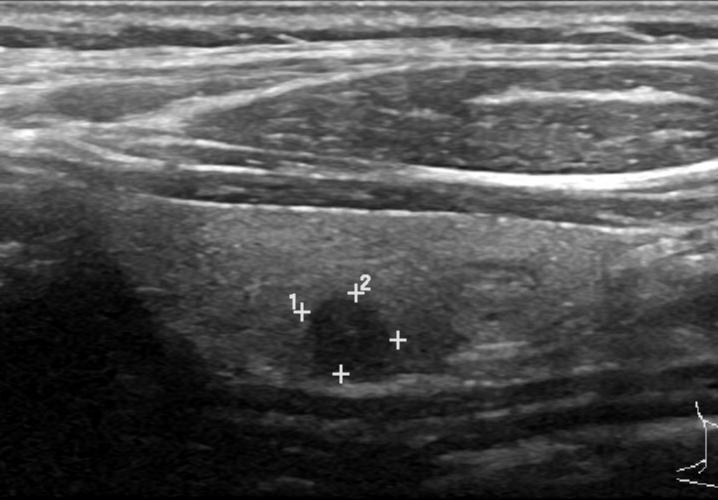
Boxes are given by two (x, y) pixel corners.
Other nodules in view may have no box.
Grey-scale thyroid ultrasound image.
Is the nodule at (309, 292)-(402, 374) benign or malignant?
Malignant.